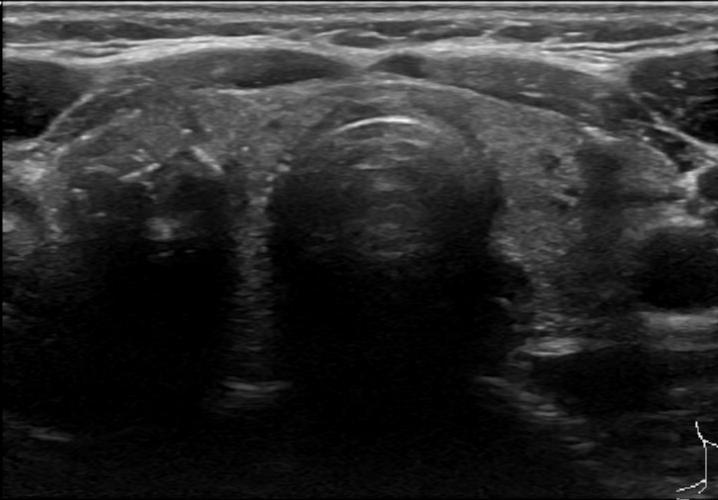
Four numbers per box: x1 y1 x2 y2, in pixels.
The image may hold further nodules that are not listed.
Neck ultrasound showing the thyroid, grey scale.
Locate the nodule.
(62 119 244 245)
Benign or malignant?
Malignant.